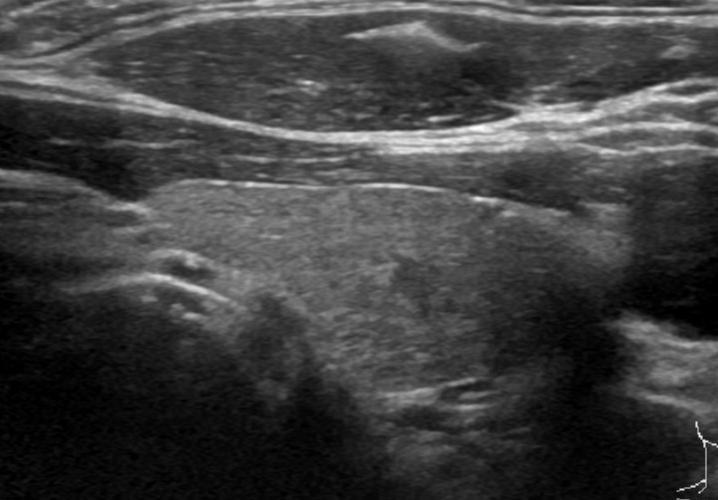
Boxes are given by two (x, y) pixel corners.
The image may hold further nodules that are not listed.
Thyroid sonogram, B-mode.
A thyroid nodule occupies (380, 240)-(461, 327). Biopsy result: malignant.